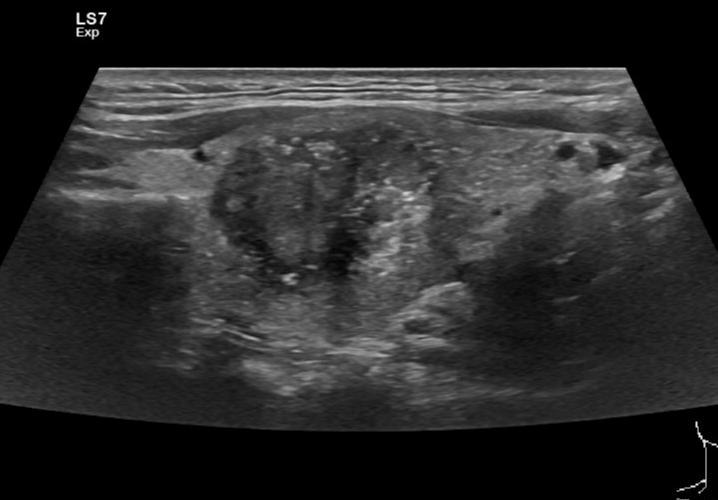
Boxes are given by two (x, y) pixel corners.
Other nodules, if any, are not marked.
B-mode thyroid ultrasound.
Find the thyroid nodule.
(209, 115)-(457, 307)
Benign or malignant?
Malignant.